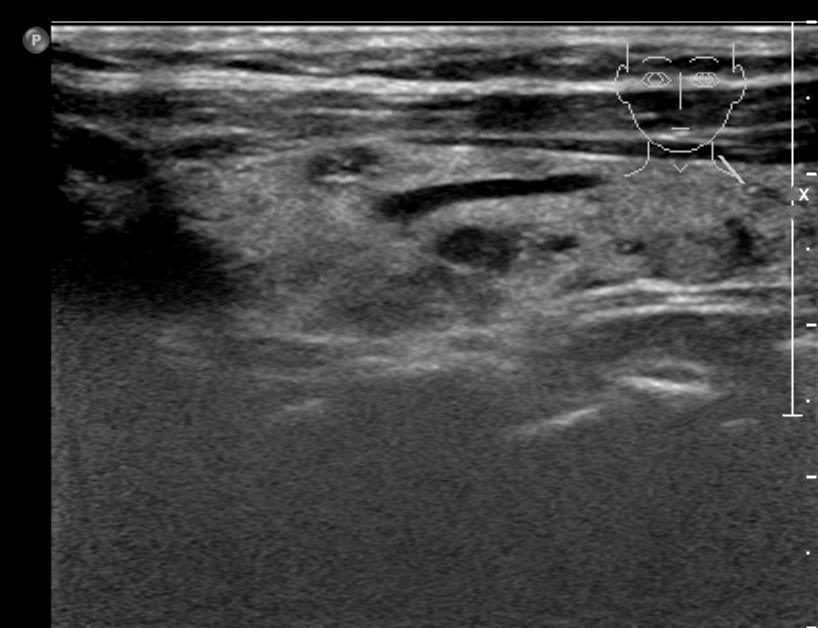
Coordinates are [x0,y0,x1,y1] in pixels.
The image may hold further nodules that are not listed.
Ultrasound of the thyroid gland, two-dimensional grey-scale view.
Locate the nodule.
The nodule is at [408,208,577,341].
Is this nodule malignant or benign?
Biopsy showed a benign nodule.